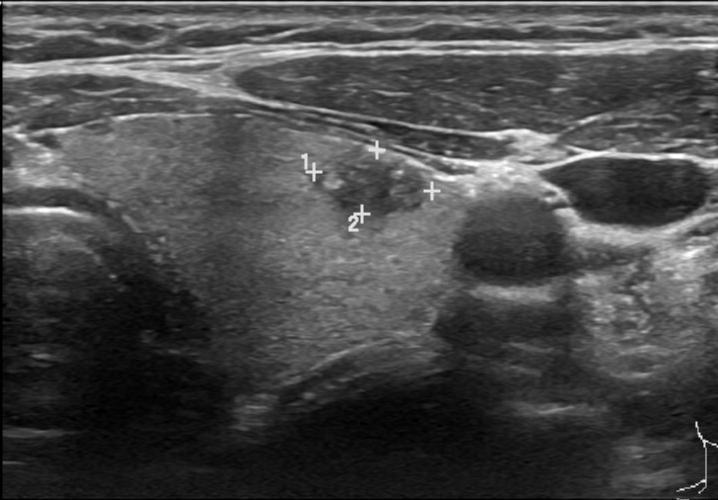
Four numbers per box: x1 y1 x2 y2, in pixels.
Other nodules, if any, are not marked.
Neck ultrasound showing the thyroid, grey scale.
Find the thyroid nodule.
(313 146 427 214)
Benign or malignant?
Biopsy showed a malignant nodule.